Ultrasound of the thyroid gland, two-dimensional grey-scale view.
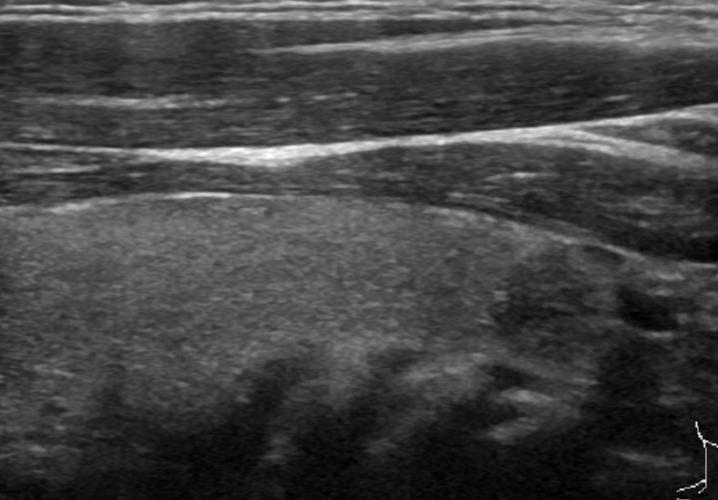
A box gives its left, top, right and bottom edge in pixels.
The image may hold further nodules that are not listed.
{"nodules": [{"box": [490, 234, 614, 368]}], "biopsy": "benign"}